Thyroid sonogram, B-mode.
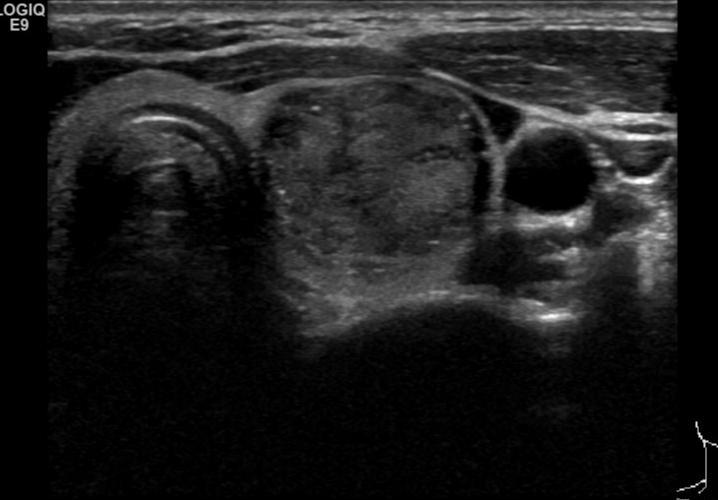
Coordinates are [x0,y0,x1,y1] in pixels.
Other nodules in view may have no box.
Findings: Thyroid nodule at [252,71,497,283]. Its width is about a third of the image's.
Pathology: Malignant.